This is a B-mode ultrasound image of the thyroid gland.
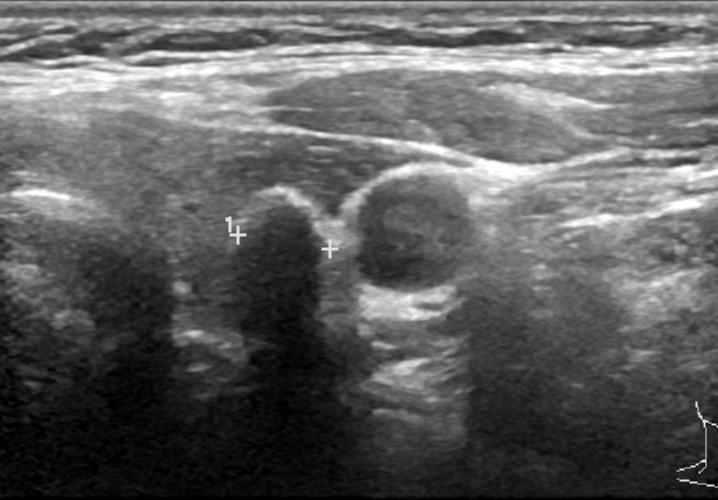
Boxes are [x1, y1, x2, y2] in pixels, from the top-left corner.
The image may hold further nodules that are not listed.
Finding: A thyroid nodule occupies [246, 178, 317, 280].
Outcome: Benign.